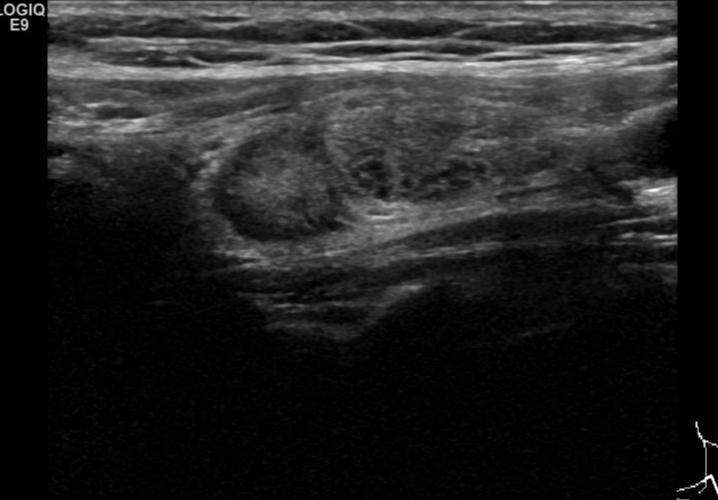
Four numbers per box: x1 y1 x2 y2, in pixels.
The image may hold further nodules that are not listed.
Ultrasound of the thyroid gland, two-dimensional grey-scale view.
Thyroid nodule at (203 112 372 255). The biopsy-confirmed diagnosis is benign.